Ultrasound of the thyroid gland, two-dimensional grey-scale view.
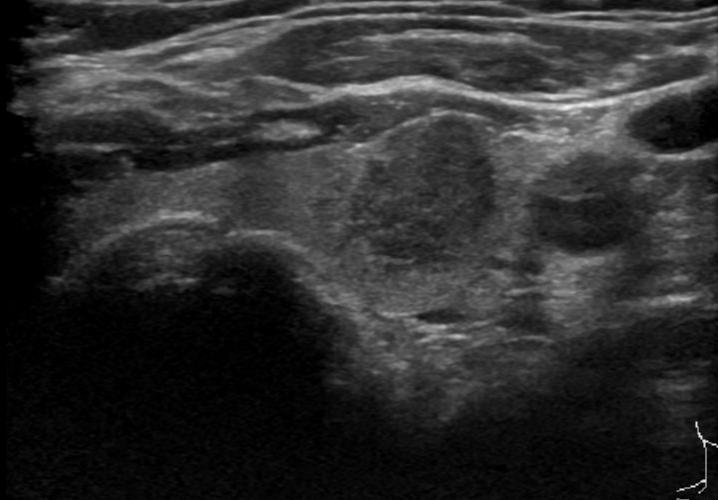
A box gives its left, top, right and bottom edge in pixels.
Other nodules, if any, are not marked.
Findings: A thyroid nodule occupies [341, 103, 507, 280]. It spans about a quarter of the image width.
Pathology: Malignant nodule.